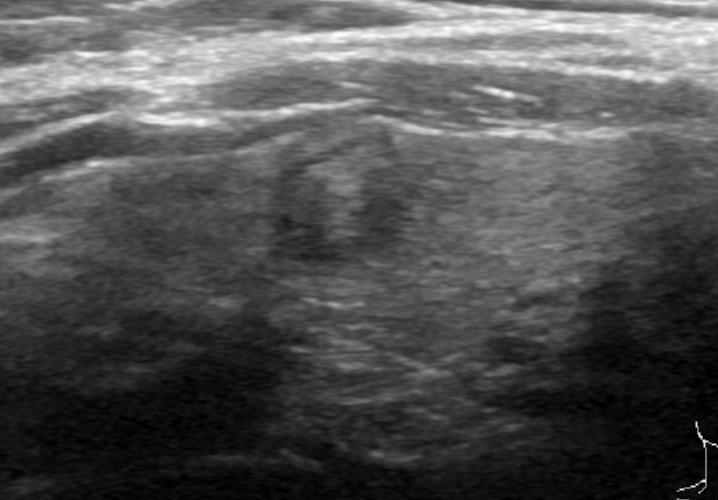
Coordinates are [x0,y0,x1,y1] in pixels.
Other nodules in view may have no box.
This is a B-mode ultrasound image of the thyroid gland.
Nodule: [259,109,418,272]
Biopsy result: malignant